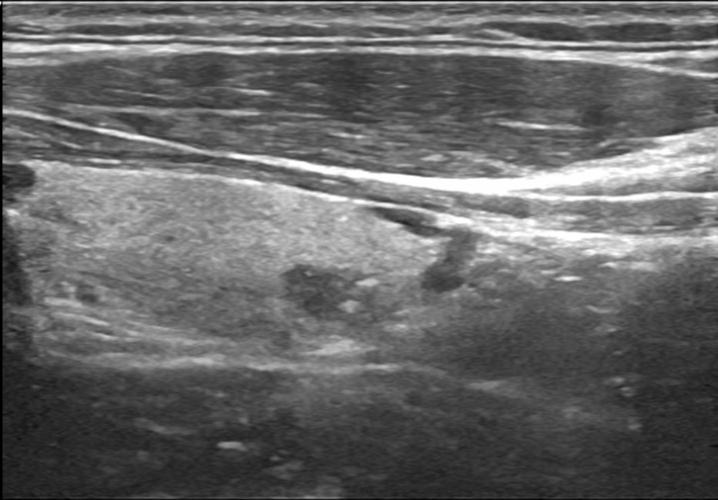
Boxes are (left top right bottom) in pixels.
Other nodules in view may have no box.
This is a B-mode ultrasound image of the thyroid gland.
nodule box: (269 250 398 337)
biopsy: malignant